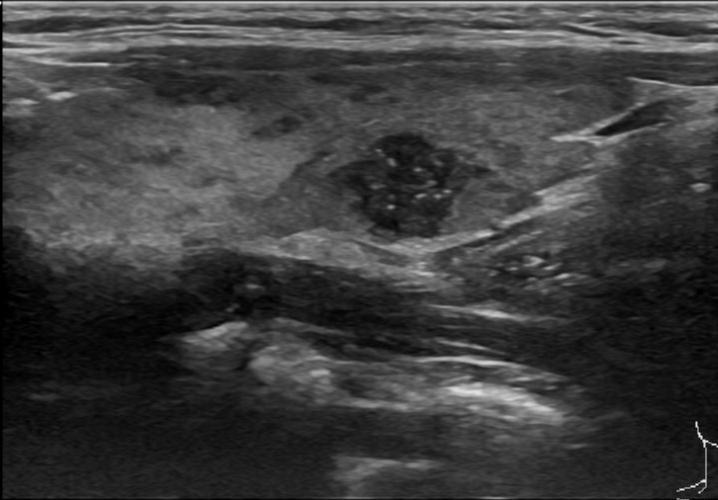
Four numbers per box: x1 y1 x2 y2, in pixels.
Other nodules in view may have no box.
B-mode thyroid ultrasound.
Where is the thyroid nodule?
At (326 129 489 250).
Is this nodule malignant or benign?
Malignant on biopsy.